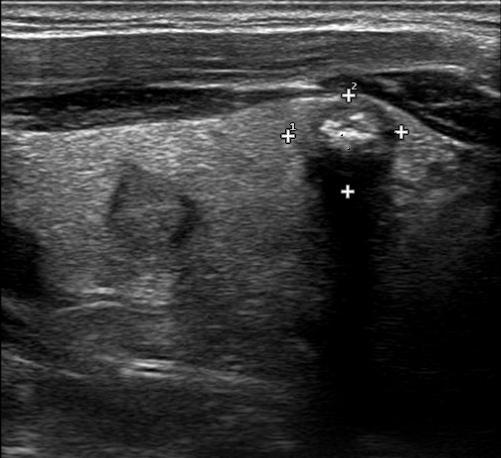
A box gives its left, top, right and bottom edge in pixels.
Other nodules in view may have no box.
B-mode thyroid ultrasound.
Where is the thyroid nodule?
The nodule is at [297, 99, 397, 185].
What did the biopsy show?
Biopsy showed a malignant nodule.